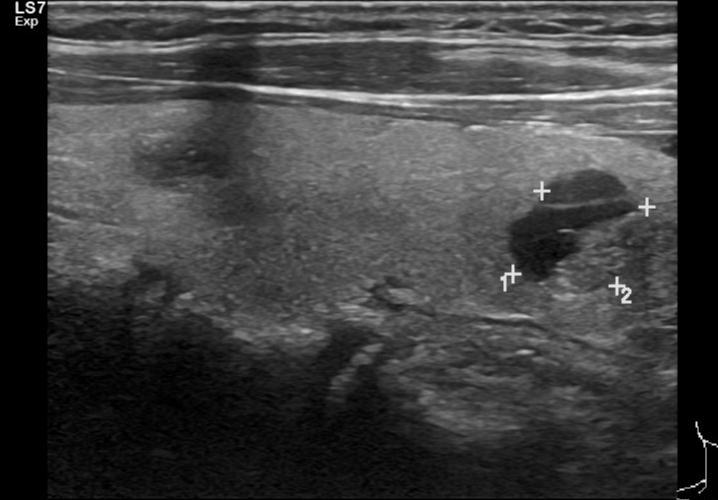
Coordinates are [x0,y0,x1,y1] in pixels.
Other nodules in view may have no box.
Still image from a thyroid ultrasound examination.
{"nodules": [{"box": [511,163,639,294]}], "biopsy": "benign"}